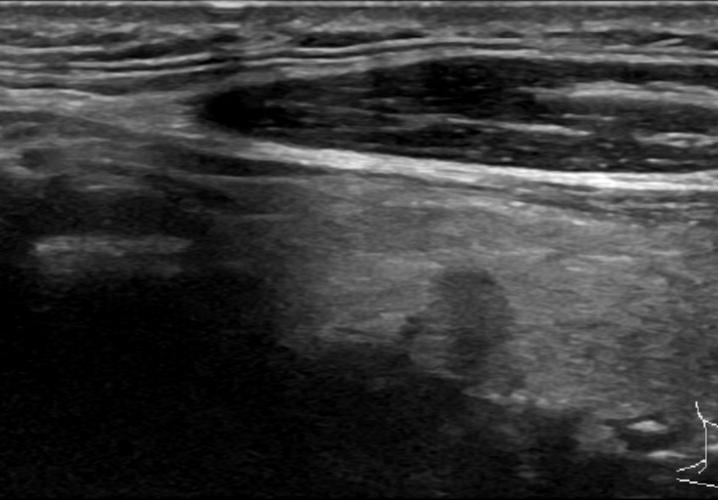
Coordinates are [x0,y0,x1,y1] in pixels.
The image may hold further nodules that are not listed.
This is a B-mode ultrasound image of the thyroid gland.
{"nodules": [{"box": [422,258,521,373]}], "biopsy": "malignant"}